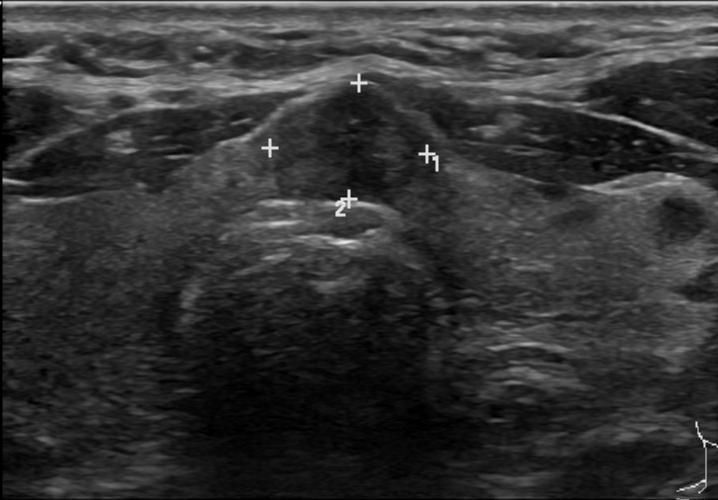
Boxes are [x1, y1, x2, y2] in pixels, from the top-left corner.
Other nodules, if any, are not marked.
Thyroid sonogram, B-mode.
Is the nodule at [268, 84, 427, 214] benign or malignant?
Malignant on biopsy.